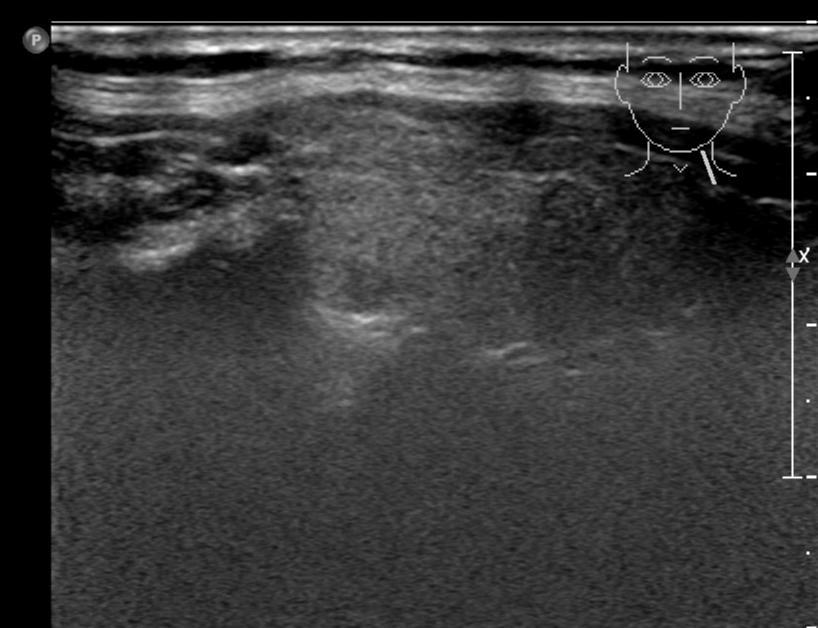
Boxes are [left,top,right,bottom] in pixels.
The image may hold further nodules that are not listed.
Still image from a thyroid ultrasound examination.
Pathology: malignant
Location: [334,252,397,311]